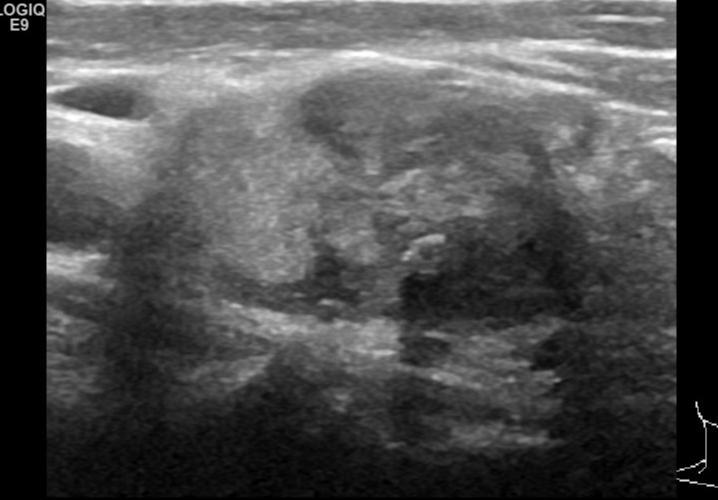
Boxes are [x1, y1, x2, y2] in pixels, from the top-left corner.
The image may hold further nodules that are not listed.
Thyroid sonogram, B-mode.
Finding: A thyroid nodule occupies [175, 54, 564, 332].
Outcome: Malignant nodule.